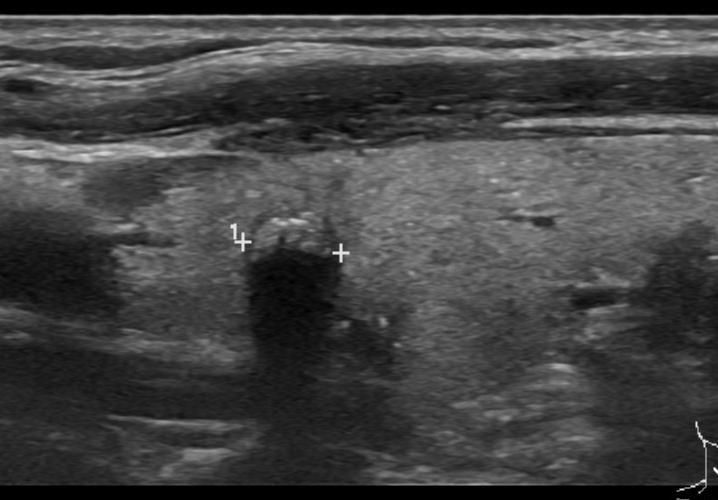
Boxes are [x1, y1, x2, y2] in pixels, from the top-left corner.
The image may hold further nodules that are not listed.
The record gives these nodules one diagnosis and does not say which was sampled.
This is a B-mode ultrasound image of the thyroid gland.
There are two marked nodules: [245, 194, 336, 276]; [332, 308, 402, 377] (left to right). One diagnosis is recorded for this image: malignant.